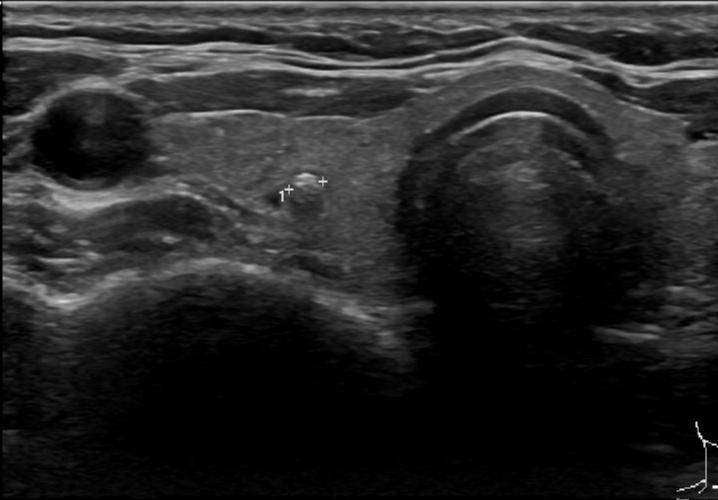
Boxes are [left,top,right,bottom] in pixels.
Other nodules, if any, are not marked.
This is a B-mode ultrasound image of the thyroid gland.
Nodule: [281,162,324,216]
Biopsy result: benign